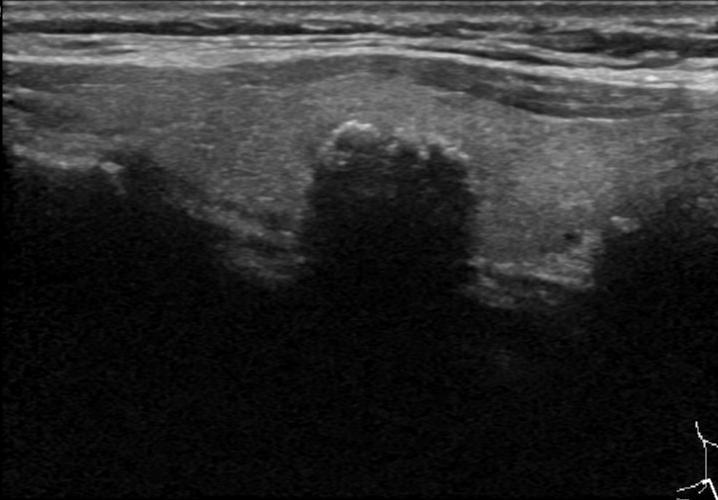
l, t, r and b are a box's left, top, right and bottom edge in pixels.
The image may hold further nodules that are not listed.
B-mode ultrasound of the thyroid.
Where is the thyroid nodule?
(l=291, t=106, r=492, b=250)
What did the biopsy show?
It was malignant on biopsy.